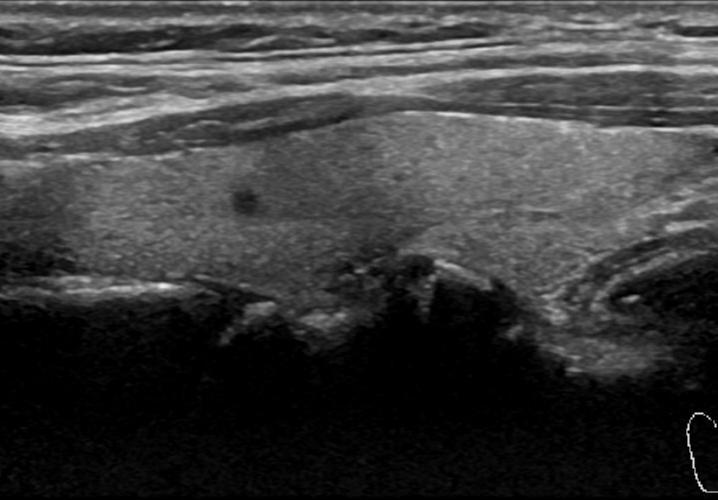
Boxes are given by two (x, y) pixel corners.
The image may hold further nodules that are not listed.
B-mode ultrasound of the thyroid.
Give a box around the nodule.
At (223, 175)-(268, 224).
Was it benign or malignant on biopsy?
It was malignant on biopsy.